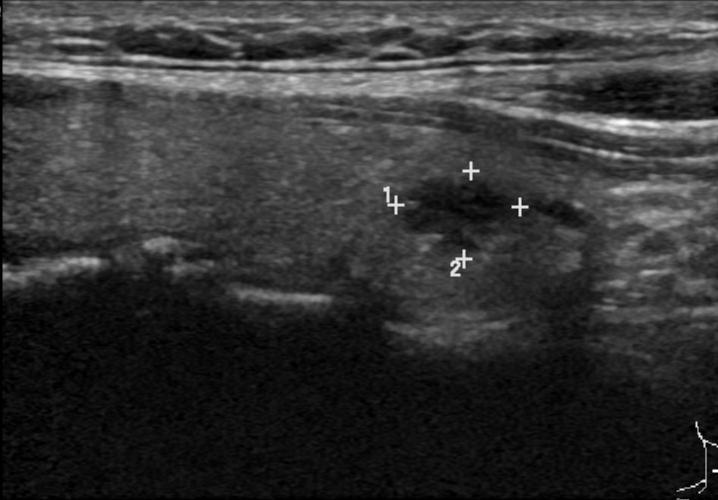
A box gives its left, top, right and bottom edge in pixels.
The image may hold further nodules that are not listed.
Grey-scale thyroid ultrasound image.
A nodule lies at [397, 171, 517, 258]. It was malignant on biopsy.